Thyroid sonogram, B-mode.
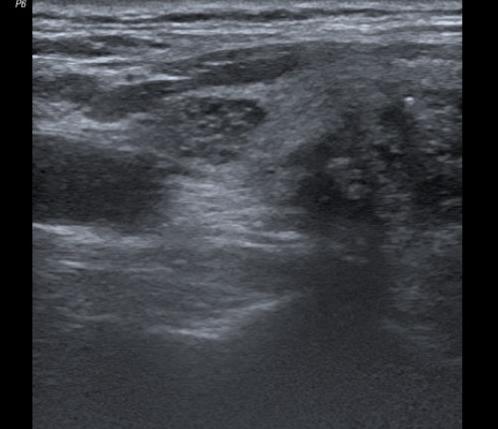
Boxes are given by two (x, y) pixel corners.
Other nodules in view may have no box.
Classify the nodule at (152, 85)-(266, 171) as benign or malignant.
It was benign on biopsy.